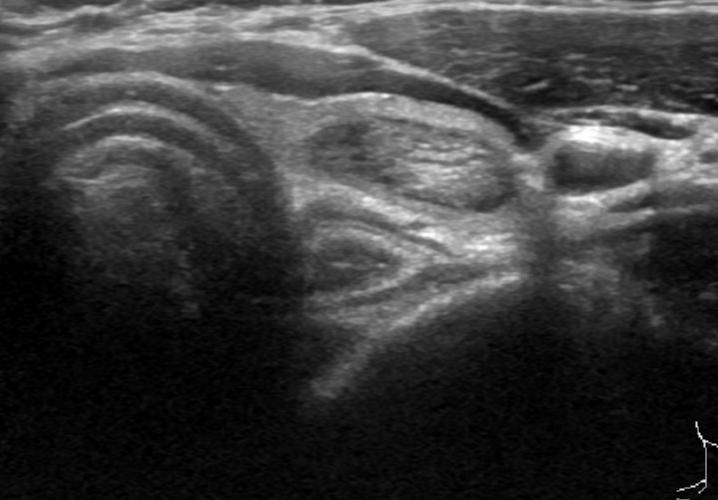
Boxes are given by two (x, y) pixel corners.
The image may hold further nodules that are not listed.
Thyroid sonogram, B-mode.
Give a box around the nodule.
(288, 98)-(526, 226)
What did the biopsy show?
Benign.